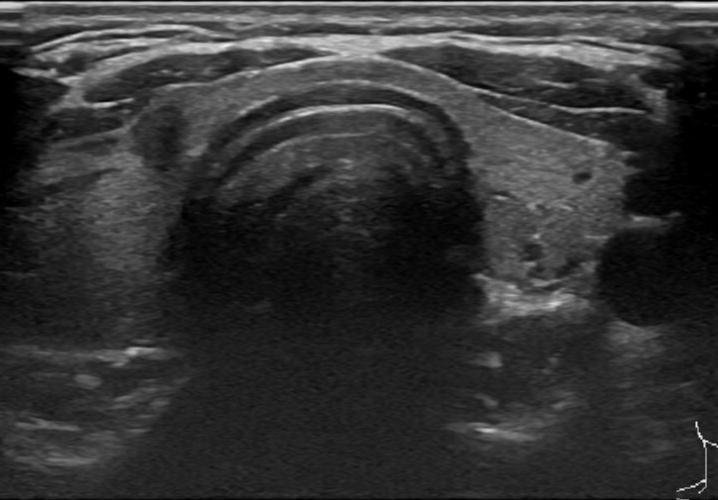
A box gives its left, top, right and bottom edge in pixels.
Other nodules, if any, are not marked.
B-mode ultrasound of the thyroid.
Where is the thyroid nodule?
At [124, 100, 192, 173].
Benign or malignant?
It was malignant on biopsy.